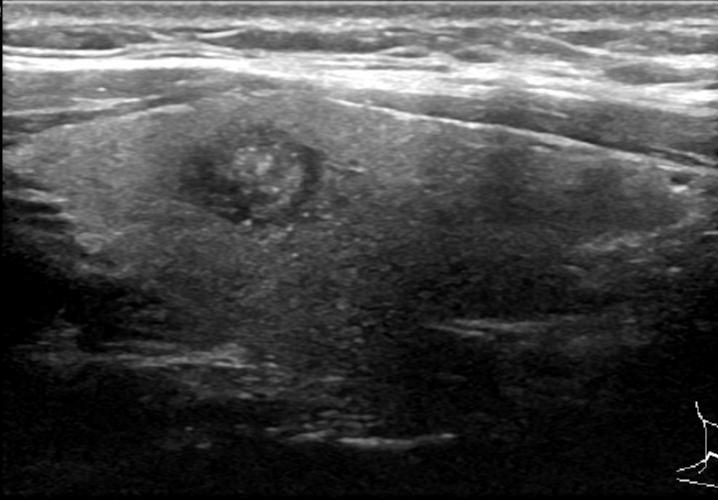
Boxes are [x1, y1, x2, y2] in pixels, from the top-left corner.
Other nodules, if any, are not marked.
Thyroid sonogram, B-mode.
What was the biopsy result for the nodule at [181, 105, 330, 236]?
Malignant.